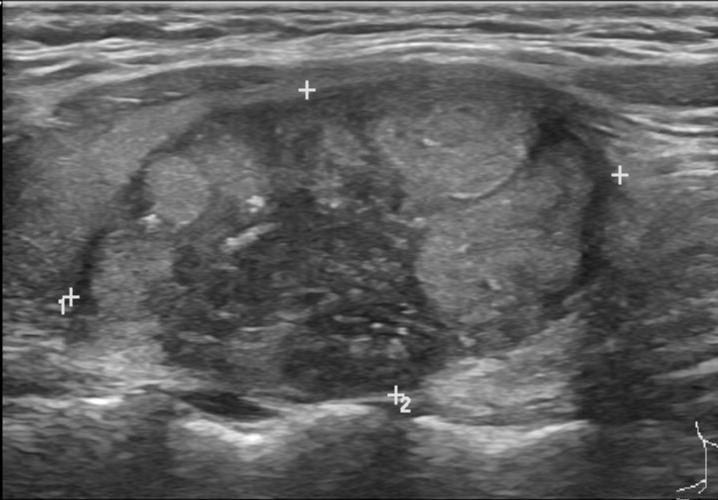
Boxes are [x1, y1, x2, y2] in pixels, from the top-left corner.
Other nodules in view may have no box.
Thyroid sonogram, B-mode.
{"nodules": [{"box": [76, 72, 616, 400]}], "biopsy": "malignant"}